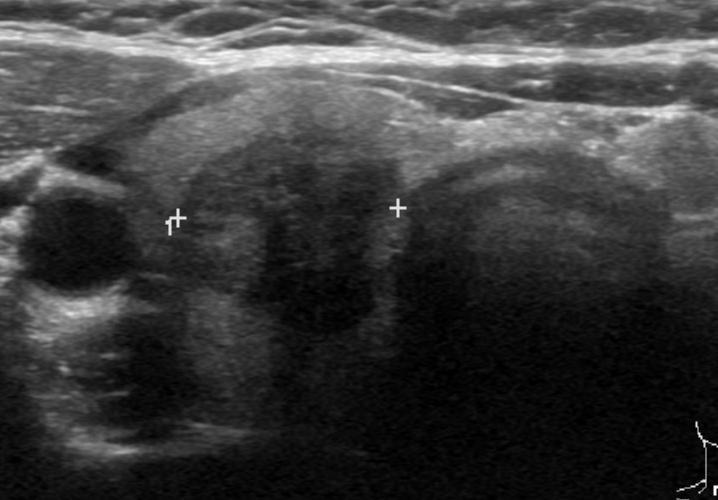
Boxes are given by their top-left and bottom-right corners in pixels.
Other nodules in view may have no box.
Grey-scale thyroid ultrasound image.
Findings: A thyroid nodule is seen at (176,139) to (397,294).
Pathology: Malignant nodule.